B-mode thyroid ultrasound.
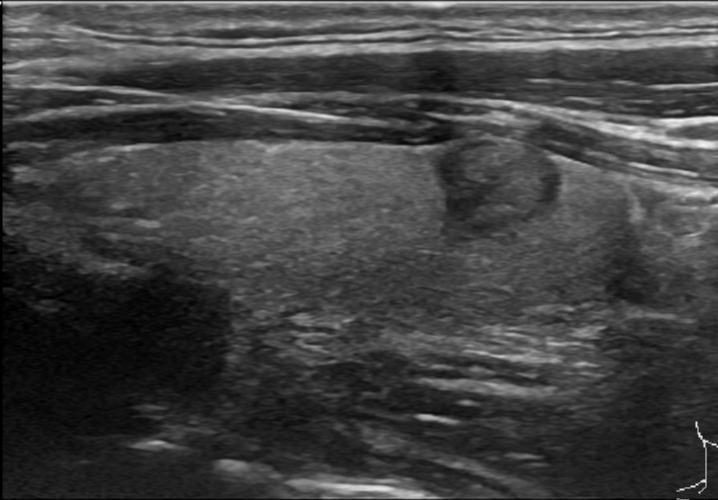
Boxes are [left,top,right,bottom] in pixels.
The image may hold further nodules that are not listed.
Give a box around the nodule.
At [426,130,570,240].
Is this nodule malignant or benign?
Malignant on biopsy.